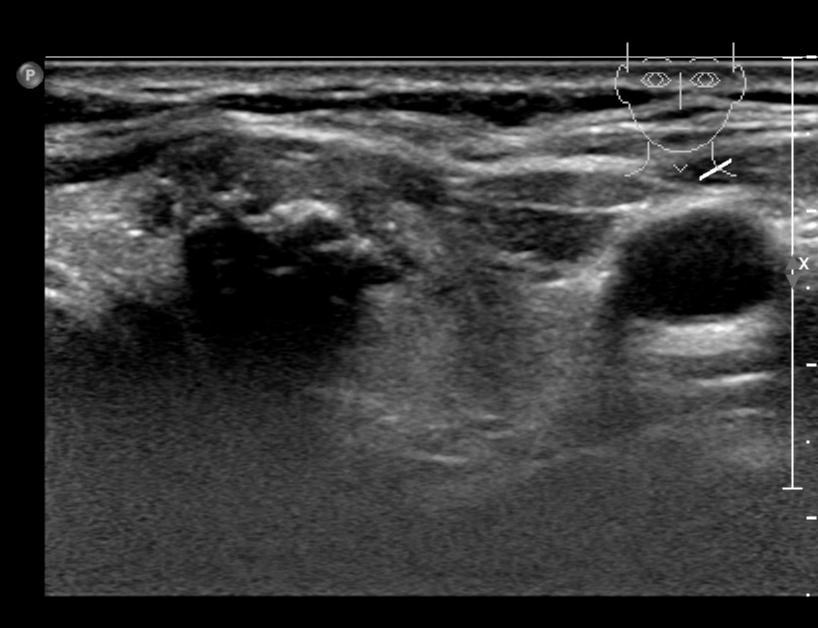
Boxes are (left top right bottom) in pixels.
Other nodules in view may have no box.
This is a B-mode ultrasound image of the thyroid gland.
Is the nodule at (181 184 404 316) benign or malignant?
It was malignant on biopsy.